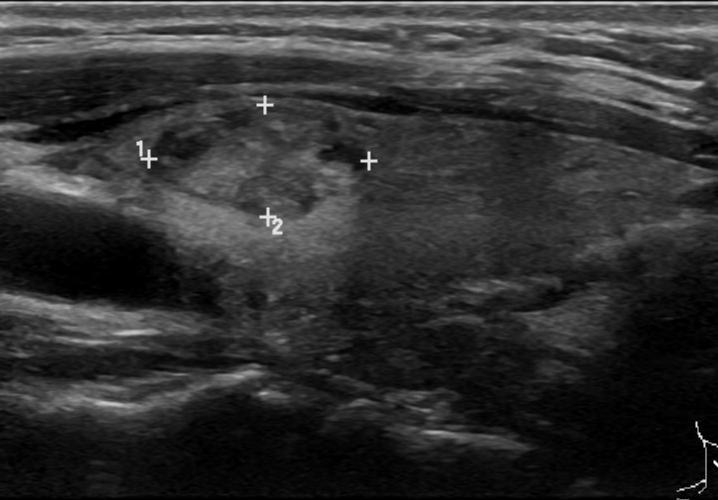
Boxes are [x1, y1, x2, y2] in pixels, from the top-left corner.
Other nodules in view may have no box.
B-mode ultrasound of the thyroid.
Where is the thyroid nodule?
[149, 107, 361, 216]
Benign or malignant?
Malignant on biopsy.